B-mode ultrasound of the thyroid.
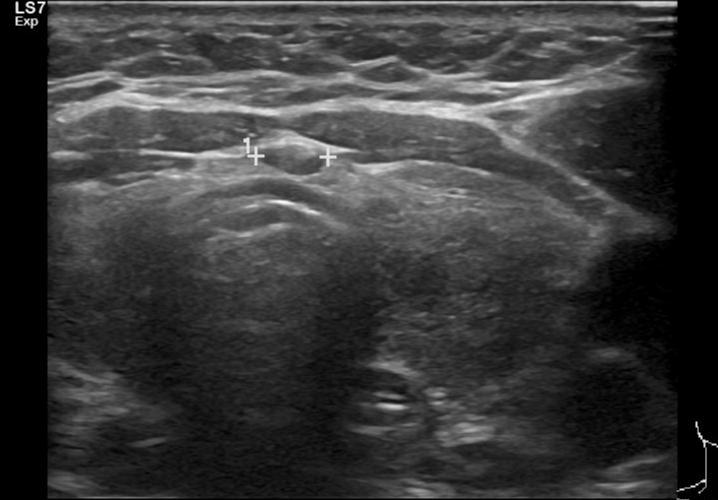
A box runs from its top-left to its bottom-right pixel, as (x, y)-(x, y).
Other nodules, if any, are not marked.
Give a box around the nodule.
(259, 138)-(320, 176)
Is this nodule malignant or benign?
Benign.